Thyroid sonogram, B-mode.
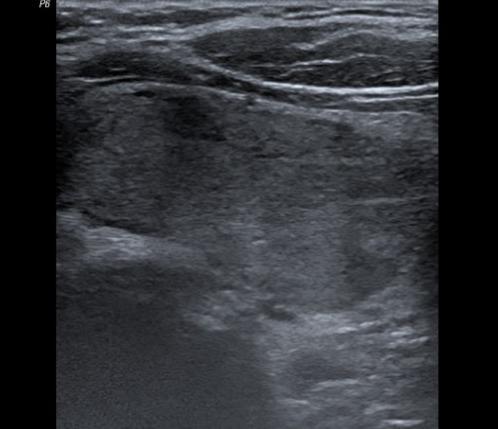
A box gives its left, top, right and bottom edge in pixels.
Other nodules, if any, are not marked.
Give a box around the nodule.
[61, 80, 426, 319]
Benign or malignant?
Benign on biopsy.